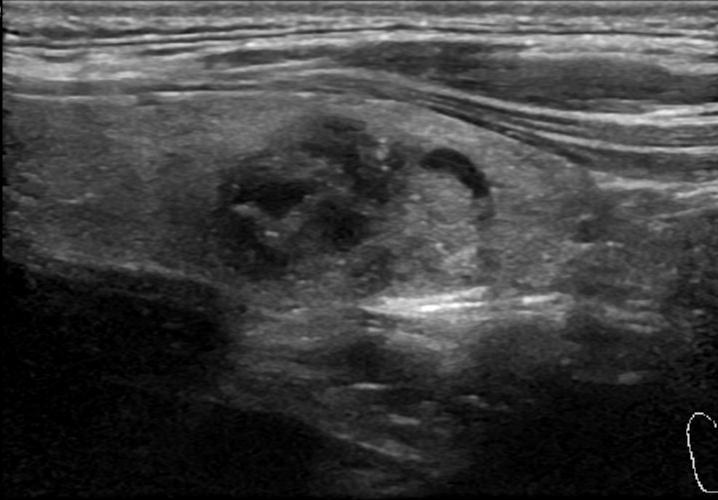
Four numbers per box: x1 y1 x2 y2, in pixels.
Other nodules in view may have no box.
Thyroid sonogram, B-mode.
Biopsy-proven benign nodule at (211 105 501 300).